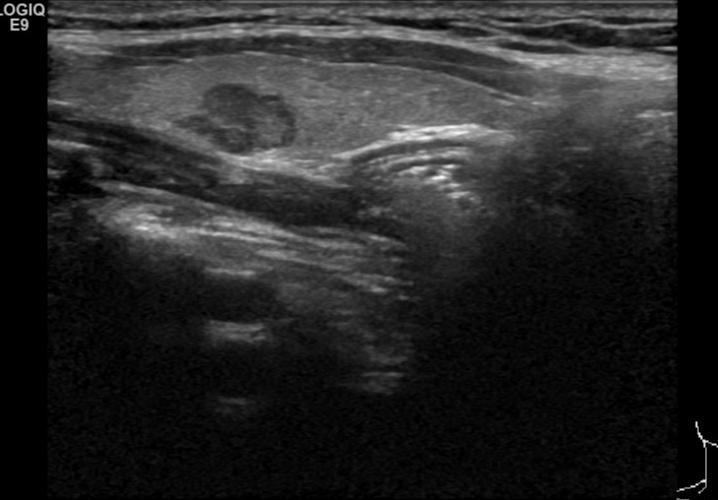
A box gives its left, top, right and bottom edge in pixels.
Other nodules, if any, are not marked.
Grey-scale thyroid ultrasound image.
Malignant nodule (biopsy-confirmed): [177, 77, 307, 163].